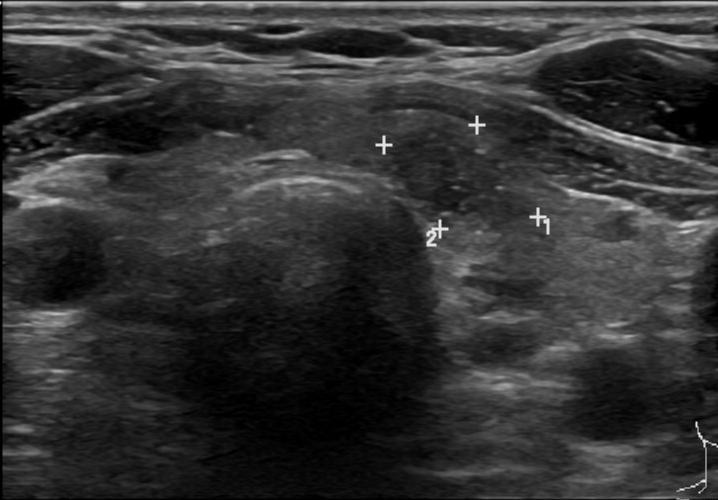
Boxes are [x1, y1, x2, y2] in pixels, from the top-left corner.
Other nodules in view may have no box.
This is a B-mode ultrasound image of the thyroid gland.
Pathology: malignant
Location: [389, 121, 530, 231]